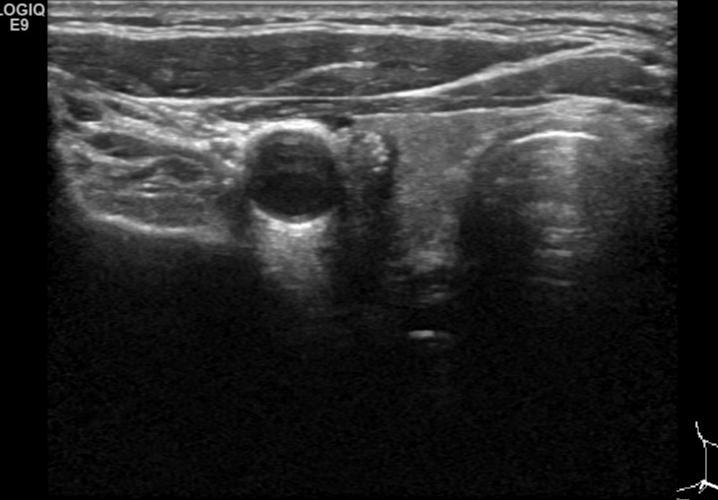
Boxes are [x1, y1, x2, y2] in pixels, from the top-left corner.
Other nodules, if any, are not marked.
Ultrasound of the thyroid gland, two-dimensional grey-scale view.
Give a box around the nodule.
At [338, 118, 400, 190].
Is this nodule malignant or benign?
It was malignant on biopsy.